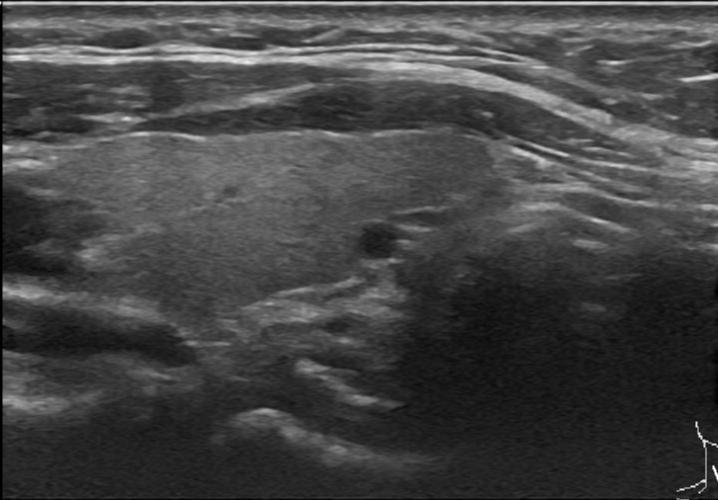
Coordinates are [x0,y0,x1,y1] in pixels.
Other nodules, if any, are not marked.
Still image from a thyroid ultrasound examination.
At [349,217,408,269] there is a thyroid nodule that proved benign on biopsy.